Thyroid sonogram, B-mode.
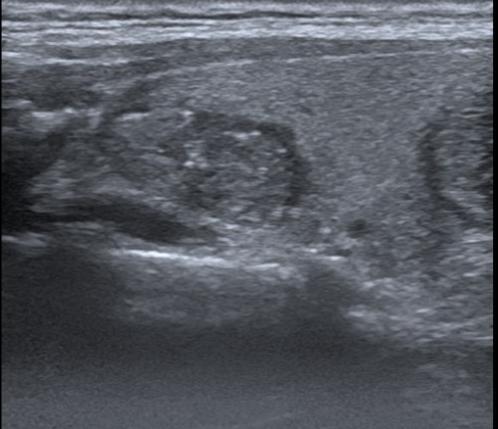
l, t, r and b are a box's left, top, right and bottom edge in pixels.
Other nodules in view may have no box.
Location: (l=164, t=99, r=314, b=230)
Pathology: malignant